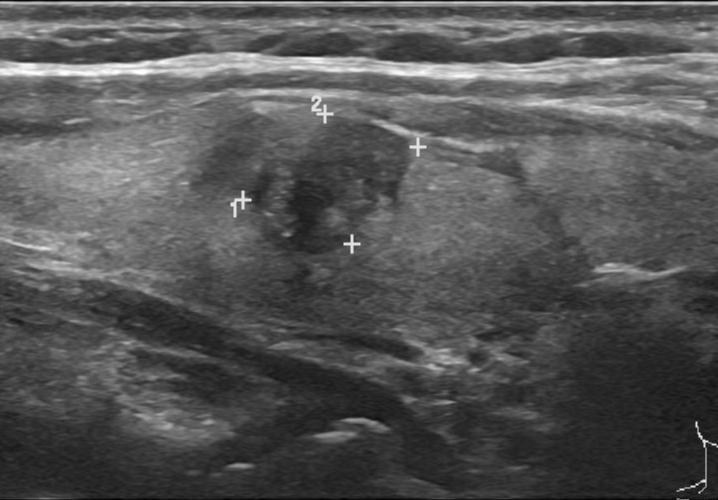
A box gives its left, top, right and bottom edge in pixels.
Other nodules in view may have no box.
Grey-scale thyroid ultrasound image.
{"nodules": [{"box": [247, 118, 414, 258]}], "biopsy": "malignant"}